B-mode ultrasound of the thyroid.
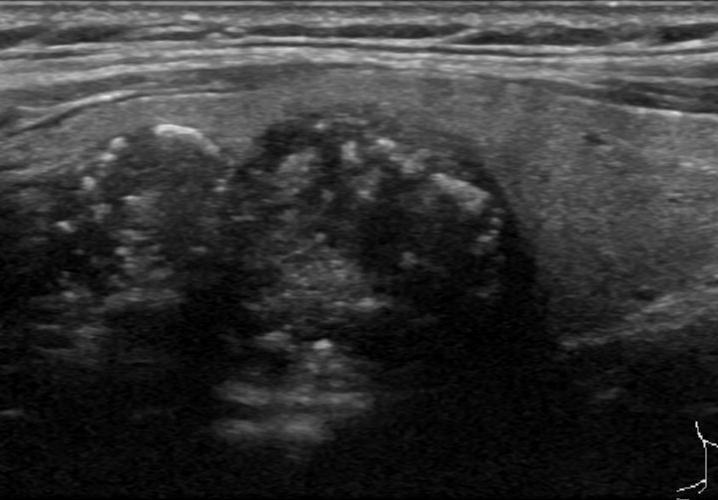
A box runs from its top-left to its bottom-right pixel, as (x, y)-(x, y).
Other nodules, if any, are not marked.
The nodule is at (204, 106)-(517, 379). Biopsy result: malignant.